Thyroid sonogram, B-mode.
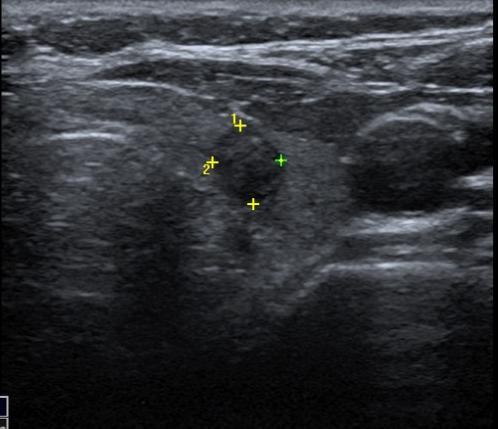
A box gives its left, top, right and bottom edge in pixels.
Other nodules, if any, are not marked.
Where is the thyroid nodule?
The nodule is at [206, 125, 279, 207].
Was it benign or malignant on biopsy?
Benign.